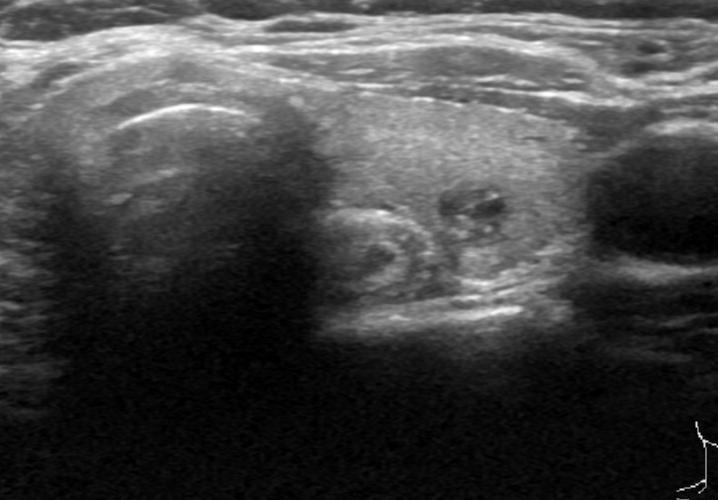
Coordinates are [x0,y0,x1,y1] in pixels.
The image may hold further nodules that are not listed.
Ultrasound of the thyroid gland, two-dimensional grey-scale view.
The nodule is at [428,172,517,247]. Biopsy showed it to be malignant.